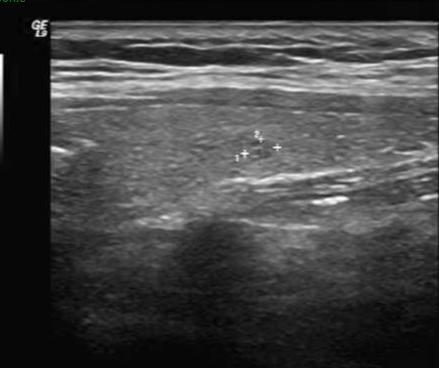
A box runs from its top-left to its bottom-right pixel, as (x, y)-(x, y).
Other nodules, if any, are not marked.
B-mode ultrasound of the thyroid.
At (243, 139)-(275, 162) there is a thyroid nodule that proved benign on biopsy. It spans less than a tenth of the image width.